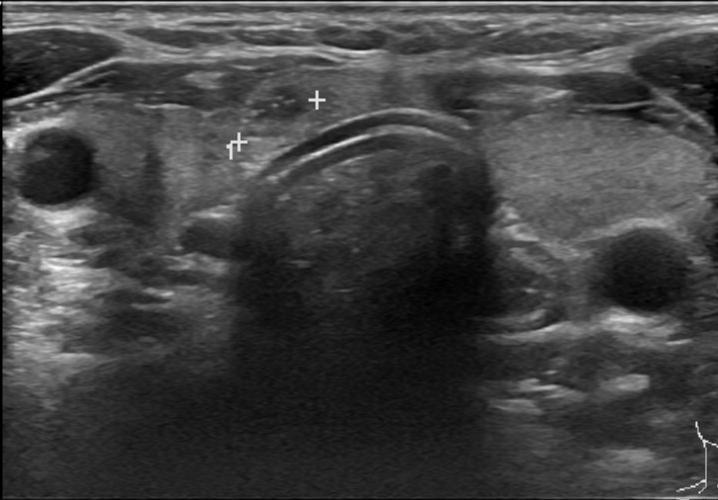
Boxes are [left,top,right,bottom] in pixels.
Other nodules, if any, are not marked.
B-mode thyroid ultrasound.
FINDINGS
Thyroid nodule at [244,84,311,137].
BIOPSY
Malignant nodule.